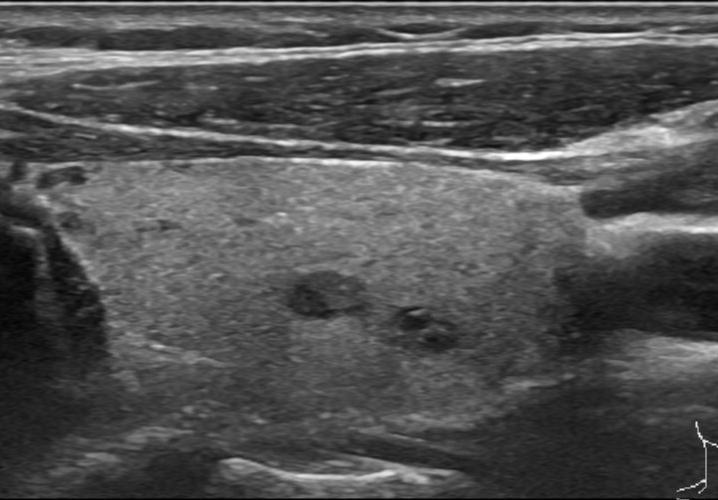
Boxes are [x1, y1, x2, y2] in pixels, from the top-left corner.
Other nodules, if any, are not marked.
B-mode thyroid ultrasound.
Thyroid nodule at [277, 264, 373, 327]. Biopsy result: benign.